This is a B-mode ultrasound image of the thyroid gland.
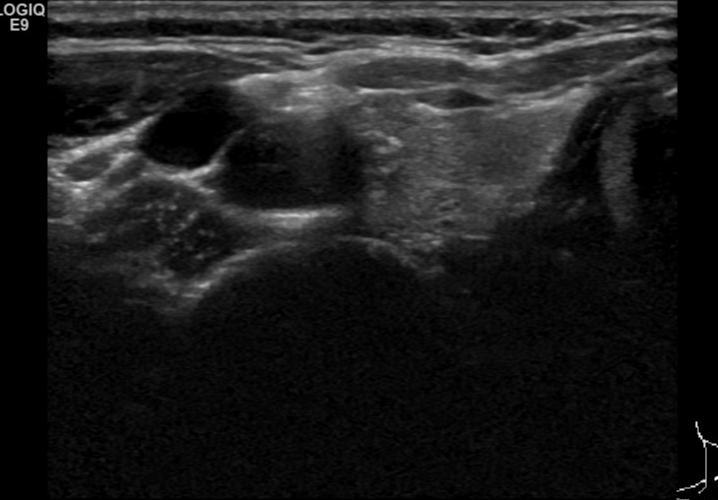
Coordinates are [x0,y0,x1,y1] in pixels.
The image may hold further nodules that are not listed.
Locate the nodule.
At [346,118,422,190].
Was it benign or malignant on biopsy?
It was malignant on biopsy.